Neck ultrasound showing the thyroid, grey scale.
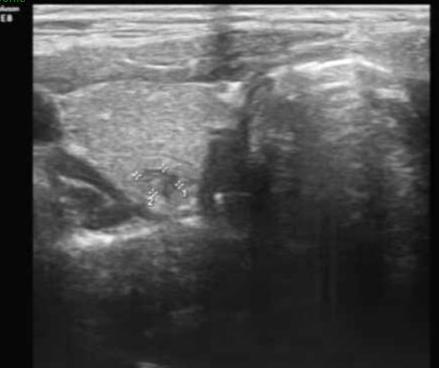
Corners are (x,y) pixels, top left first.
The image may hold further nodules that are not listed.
Ultrasound: A nodule lies at (137,159) to (180,198). Its width is about a tenth of the image's.
Biopsy: Benign nodule.